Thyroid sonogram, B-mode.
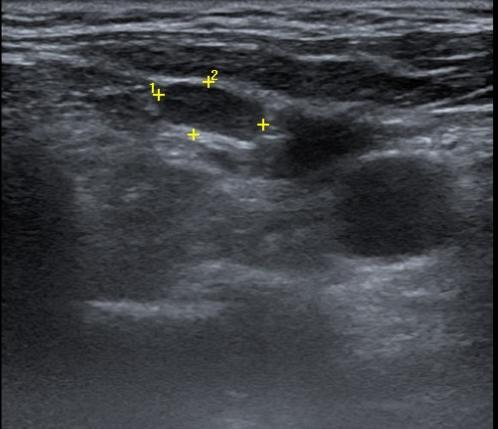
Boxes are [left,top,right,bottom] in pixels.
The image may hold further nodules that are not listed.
FINDINGS
A thyroid nodule is seen at [165,81,265,142].
BIOPSY
Benign.